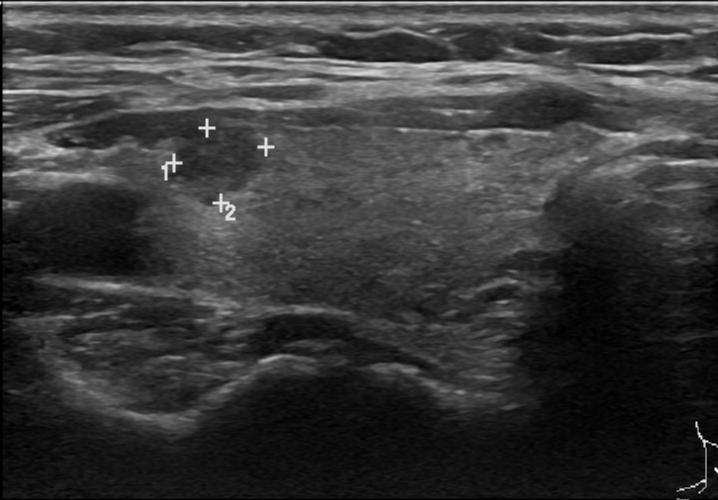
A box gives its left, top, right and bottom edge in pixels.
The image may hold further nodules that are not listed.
Ultrasound of the thyroid gland, two-dimensional grey-scale view.
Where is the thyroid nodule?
The nodule is at [165, 126, 264, 208].
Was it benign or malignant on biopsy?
Malignant on biopsy.